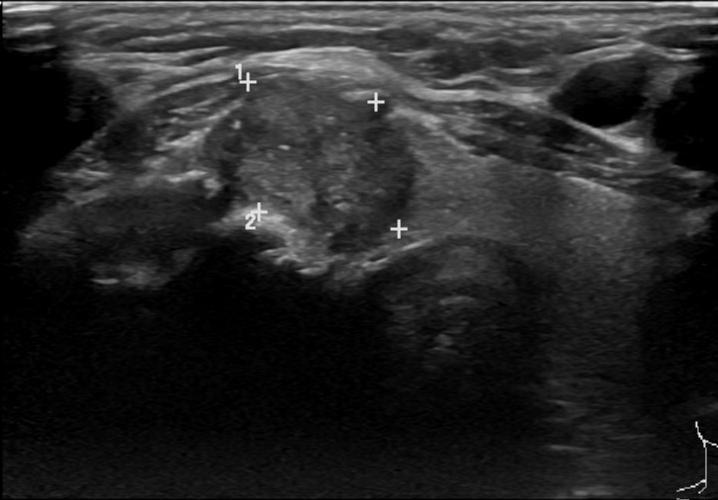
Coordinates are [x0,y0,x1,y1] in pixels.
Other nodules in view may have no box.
B-mode thyroid ultrasound.
A nodule lies at [217,73,413,256]. Its width is about a quarter of the image's. Malignant on biopsy.